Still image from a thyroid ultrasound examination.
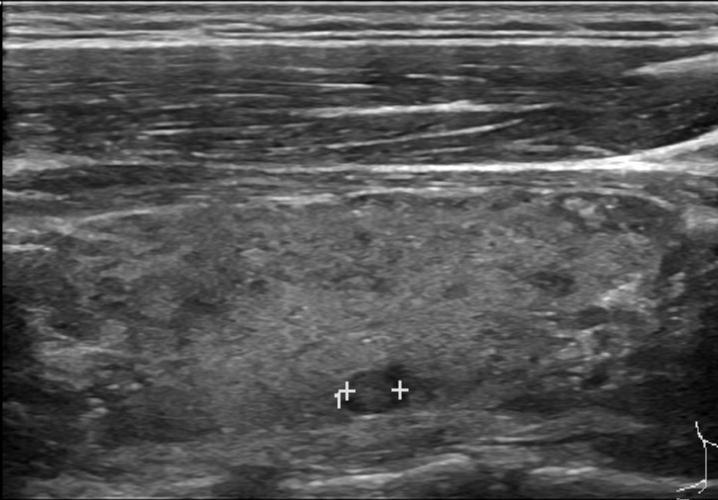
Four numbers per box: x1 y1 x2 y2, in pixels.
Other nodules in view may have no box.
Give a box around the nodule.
(345 362 397 425)
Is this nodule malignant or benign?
Benign.